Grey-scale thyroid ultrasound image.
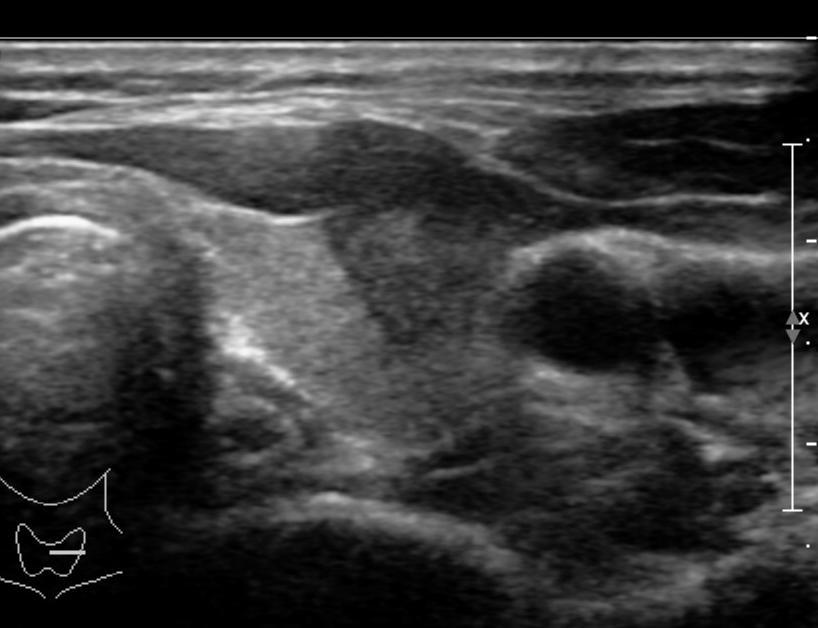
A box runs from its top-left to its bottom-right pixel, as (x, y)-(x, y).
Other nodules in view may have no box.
Thyroid nodule at (317, 181)-(499, 342). Biopsy confirmed a malignant nodule.